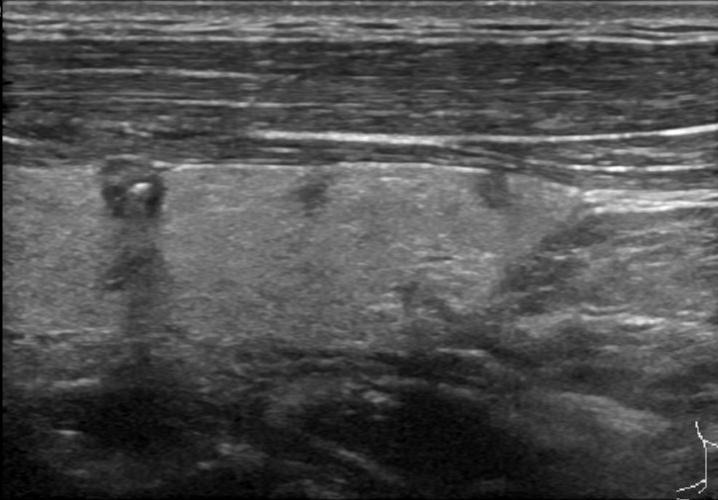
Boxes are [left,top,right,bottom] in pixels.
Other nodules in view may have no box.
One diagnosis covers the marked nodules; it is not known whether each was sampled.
Neck ultrasound showing the thyroid, grey scale.
Two nodules, left to right, at [91,153,176,228]; [467,160,514,220]. The diagnosis recorded for this image is malignant.